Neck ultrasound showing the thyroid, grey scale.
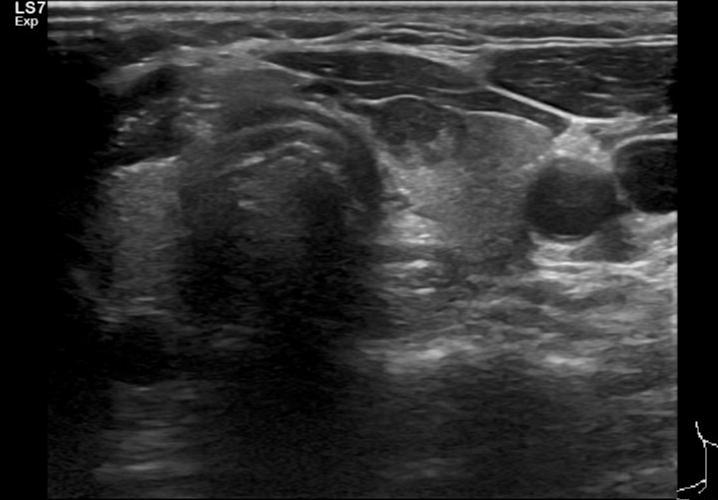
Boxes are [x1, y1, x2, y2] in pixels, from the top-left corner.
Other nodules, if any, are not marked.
nodule box: [361, 95, 476, 173]
biopsy: benign